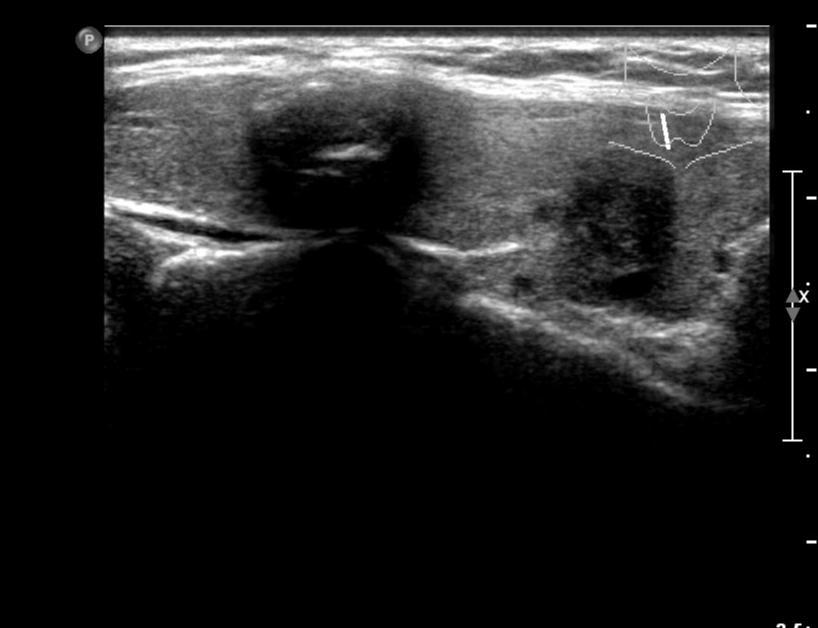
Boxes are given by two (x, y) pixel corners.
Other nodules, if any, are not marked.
This is a B-mode ultrasound image of the thyroid gland.
Finding: A thyroid nodule occupies (241, 73)-(440, 193). Its width is about a quarter of the image's.
Outcome: Malignant.